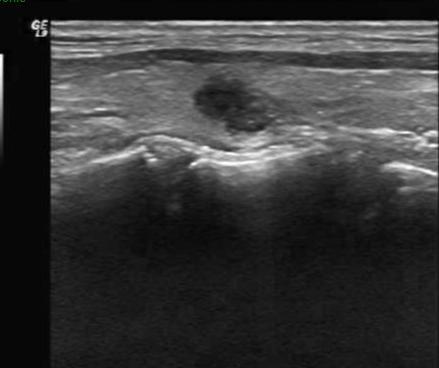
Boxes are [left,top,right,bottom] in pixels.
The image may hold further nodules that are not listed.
B-mode thyroid ultrasound.
Location: [182,66,290,139]
Pathology: malignant